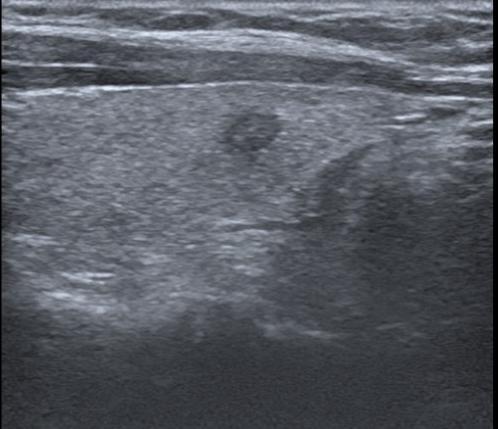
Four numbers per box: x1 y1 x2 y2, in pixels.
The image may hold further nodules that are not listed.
Thyroid sonogram, B-mode.
biopsy: malignant
nodule box: (213 102 288 160)